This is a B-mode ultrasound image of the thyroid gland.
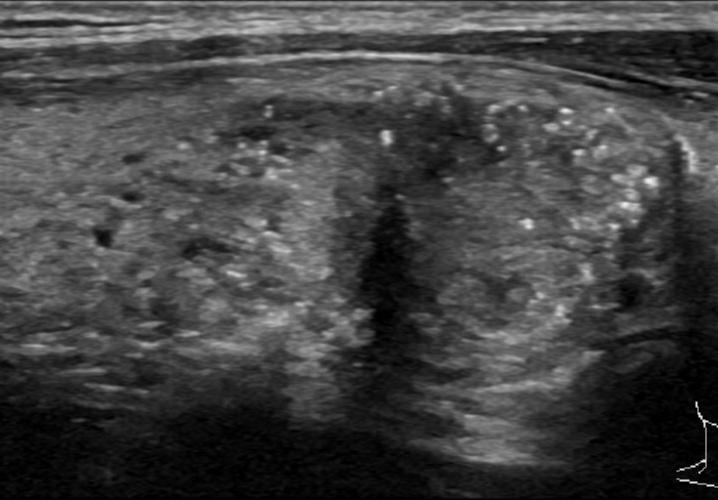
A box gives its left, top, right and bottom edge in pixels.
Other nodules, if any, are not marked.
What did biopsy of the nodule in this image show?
It was malignant on biopsy.
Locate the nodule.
[135, 79, 679, 395]